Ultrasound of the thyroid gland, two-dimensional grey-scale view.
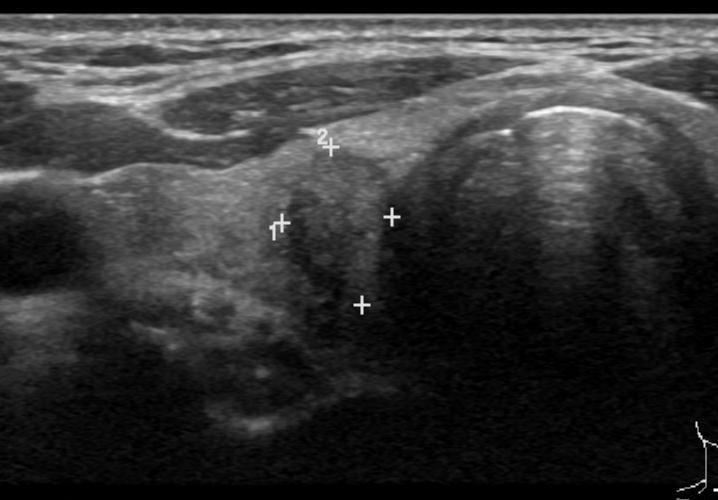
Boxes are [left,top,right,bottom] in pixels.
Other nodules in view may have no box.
{"nodules": [{"box": [282,146,396,306]}], "biopsy": "malignant"}